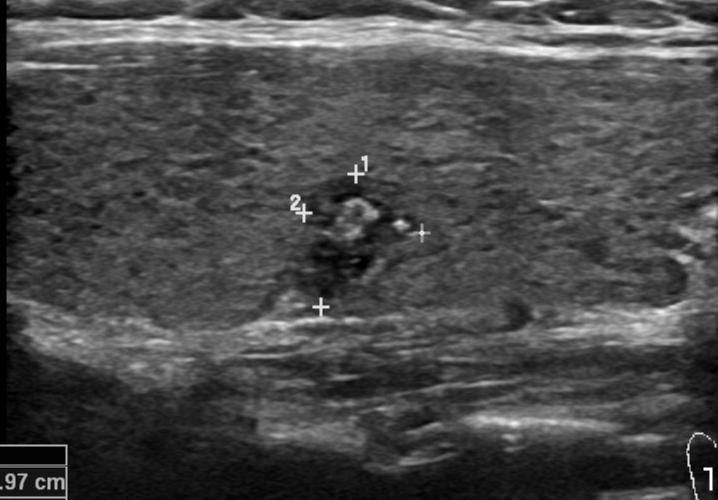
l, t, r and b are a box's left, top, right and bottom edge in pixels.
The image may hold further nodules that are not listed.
Still image from a thyroid ultrasound examination.
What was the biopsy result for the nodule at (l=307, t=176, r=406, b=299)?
Biopsy showed a malignant nodule.